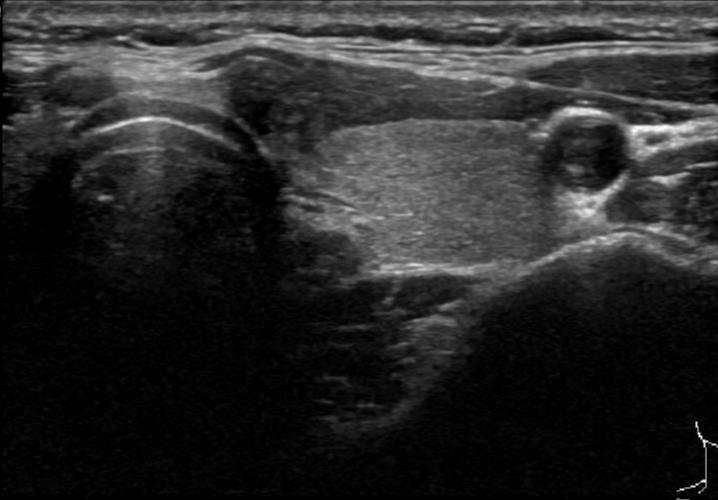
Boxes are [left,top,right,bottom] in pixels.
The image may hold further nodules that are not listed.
Thyroid sonogram, B-mode.
{"nodules": [{"box": [215,43,345,162]}], "biopsy": "malignant"}